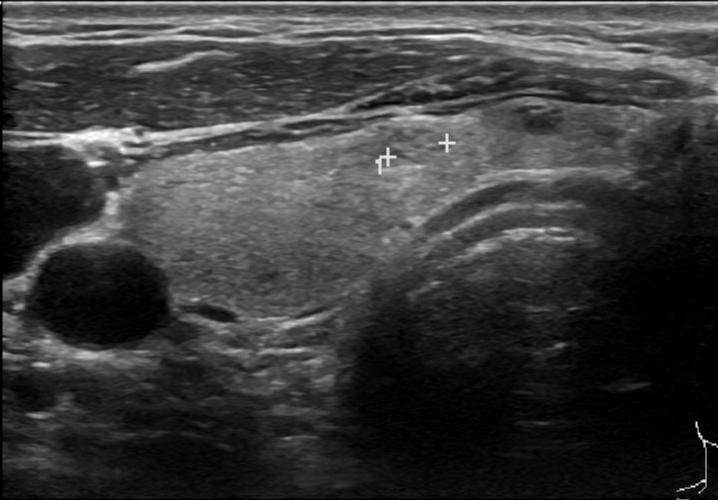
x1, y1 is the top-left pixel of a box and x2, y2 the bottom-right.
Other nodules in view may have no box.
Grey-scale thyroid ultrasound image.
Location: (x1=384 y1=127 x2=441 y2=163)
Pathology: benign